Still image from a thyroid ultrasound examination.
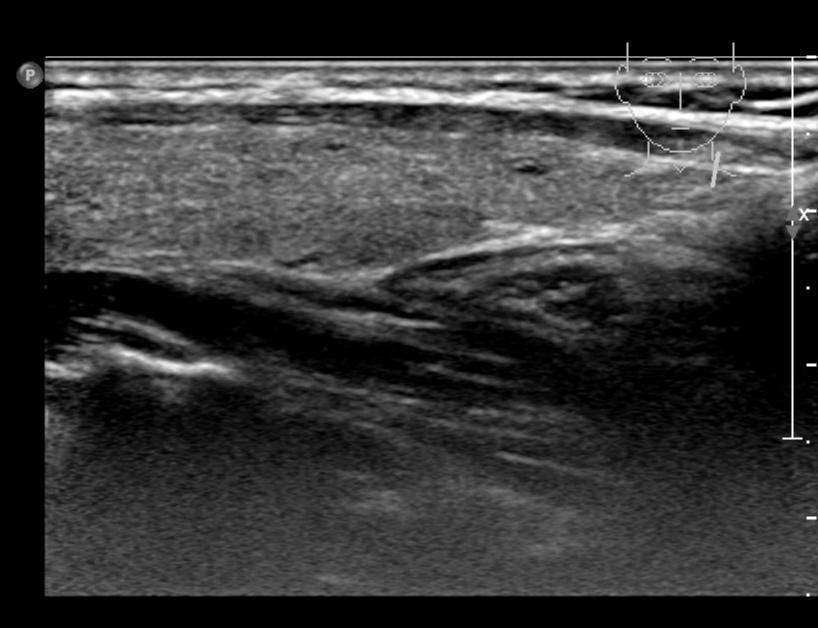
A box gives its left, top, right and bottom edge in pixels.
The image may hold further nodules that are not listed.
A thyroid nodule occupies [500, 146, 556, 186]. Biopsy result: benign.